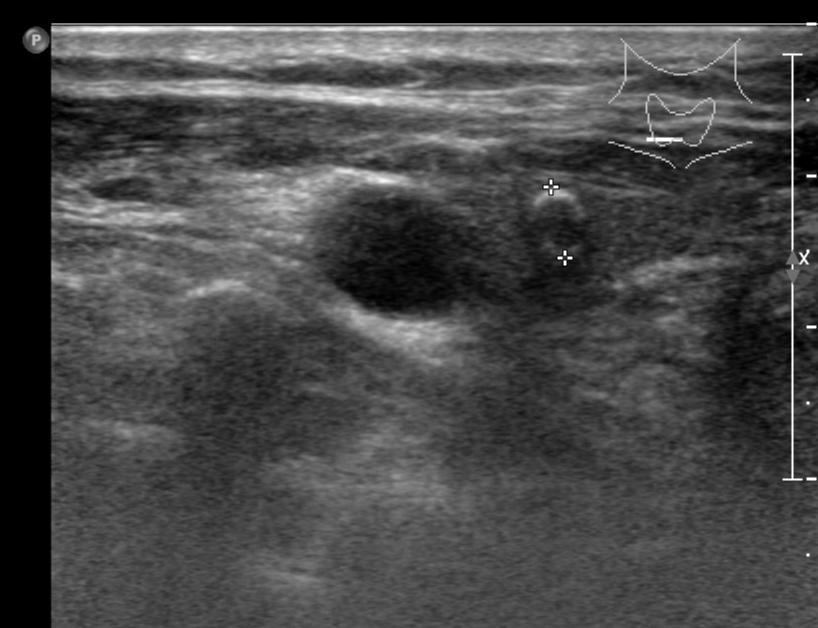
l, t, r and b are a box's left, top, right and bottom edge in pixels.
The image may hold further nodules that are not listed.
Still image from a thyroid ultrasound examination.
Pathology: benign
Location: (l=520, t=180, r=586, b=254)